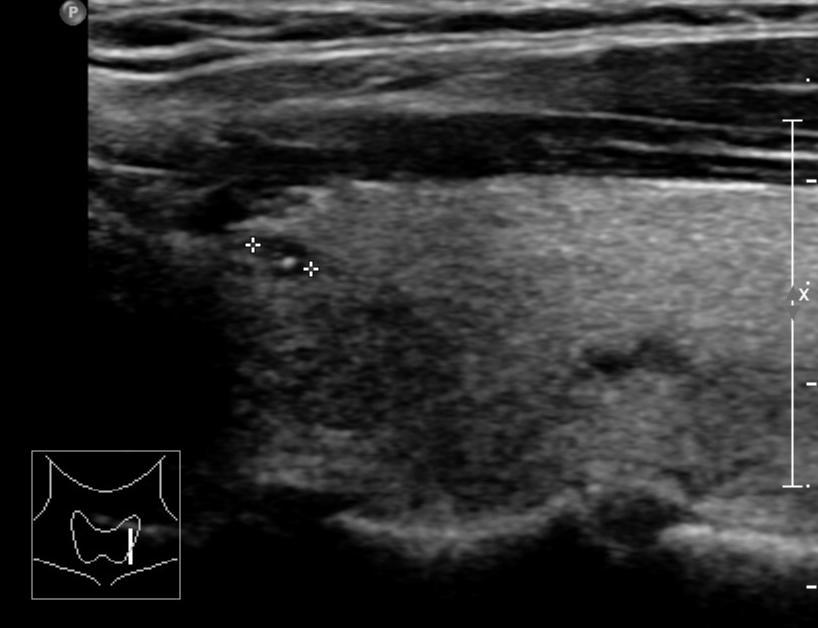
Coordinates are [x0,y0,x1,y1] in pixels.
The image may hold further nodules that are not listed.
B-mode ultrasound of the thyroid.
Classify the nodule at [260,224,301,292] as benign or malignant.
Benign.